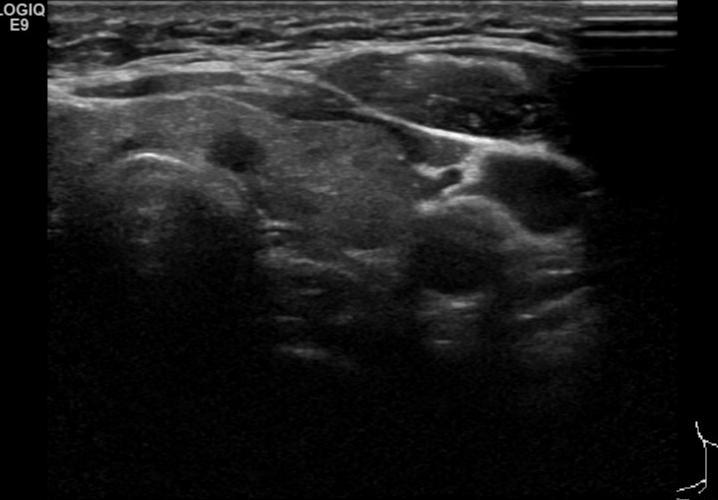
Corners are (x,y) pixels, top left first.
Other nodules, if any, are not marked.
Grey-scale thyroid ultrasound image.
Ultrasound: A thyroid nodule occupies (196,122) to (281,171). Its width is about an eighth of the image's.
Biopsy: Malignant nodule.